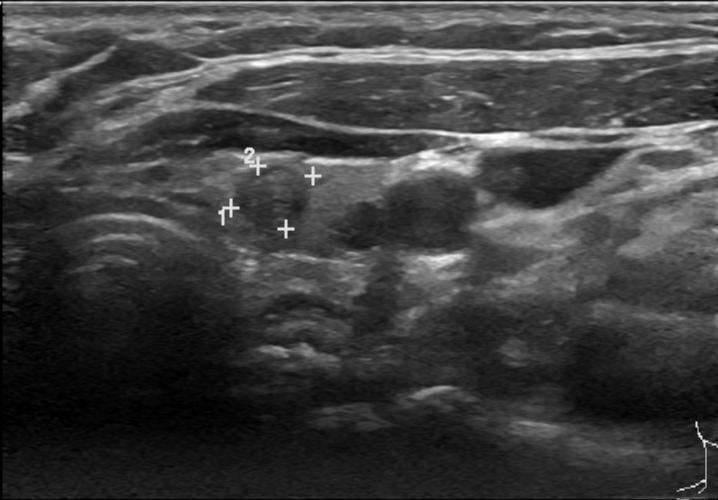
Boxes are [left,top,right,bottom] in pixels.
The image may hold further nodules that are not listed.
Thyroid sonogram, B-mode.
{"nodules": [{"box": [228,167,315,234]}], "biopsy": "malignant"}